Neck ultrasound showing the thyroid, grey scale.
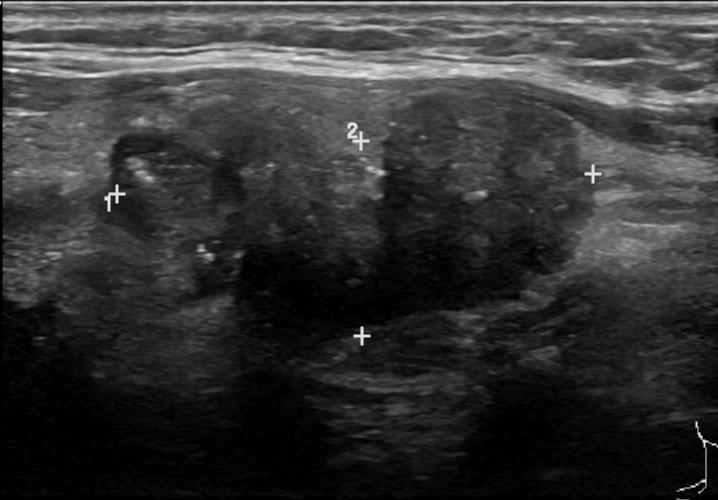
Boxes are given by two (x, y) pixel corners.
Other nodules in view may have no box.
biopsy: malignant
nodule box: (110, 93)-(605, 381)